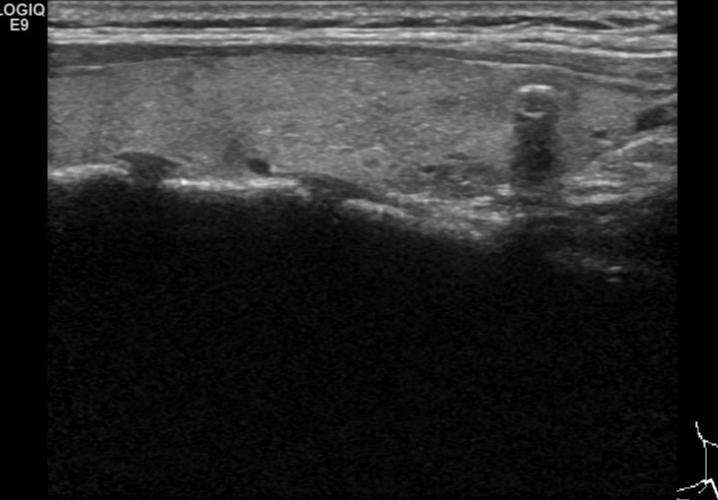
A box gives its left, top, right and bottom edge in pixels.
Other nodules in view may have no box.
Ultrasound of the thyroid gland, two-dimensional grey-scale view.
Finding: The nodule is at [502, 74, 563, 123].
Outcome: Benign nodule.